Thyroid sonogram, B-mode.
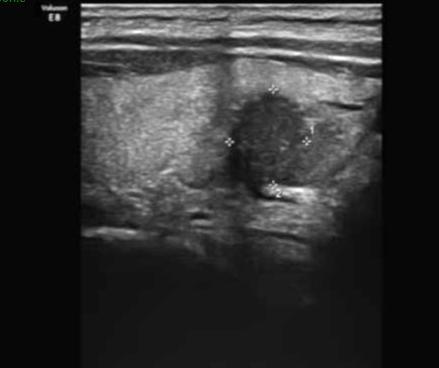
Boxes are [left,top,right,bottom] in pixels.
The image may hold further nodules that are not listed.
Malignant nodule (biopsy-confirmed): [222,84,310,190].